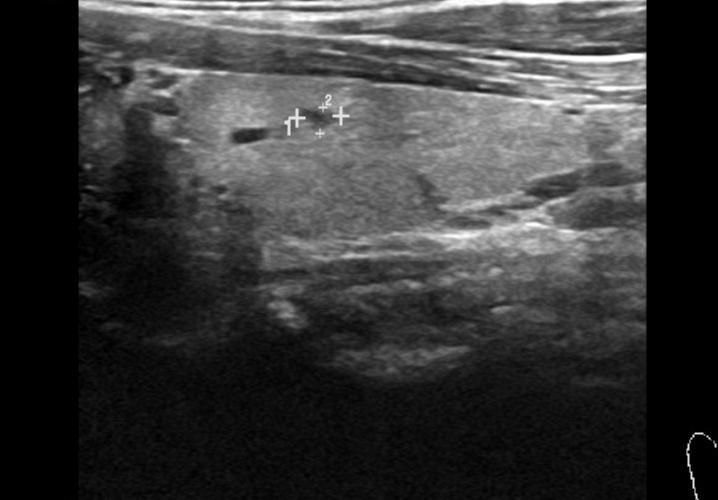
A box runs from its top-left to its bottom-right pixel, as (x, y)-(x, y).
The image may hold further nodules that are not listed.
Neck ultrasound showing the thyroid, grey scale.
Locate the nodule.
The nodule is at (300, 105)-(332, 134).
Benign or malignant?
It was benign on biopsy.